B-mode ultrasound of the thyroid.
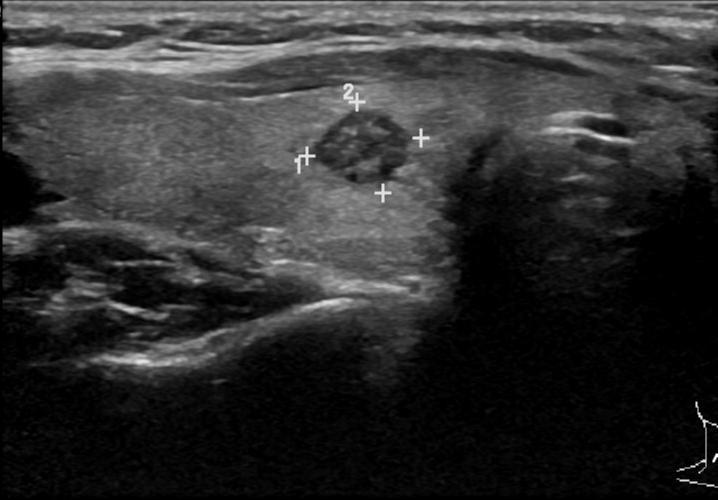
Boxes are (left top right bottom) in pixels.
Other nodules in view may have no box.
The nodule is at (311 108 417 188). It was malignant on biopsy.